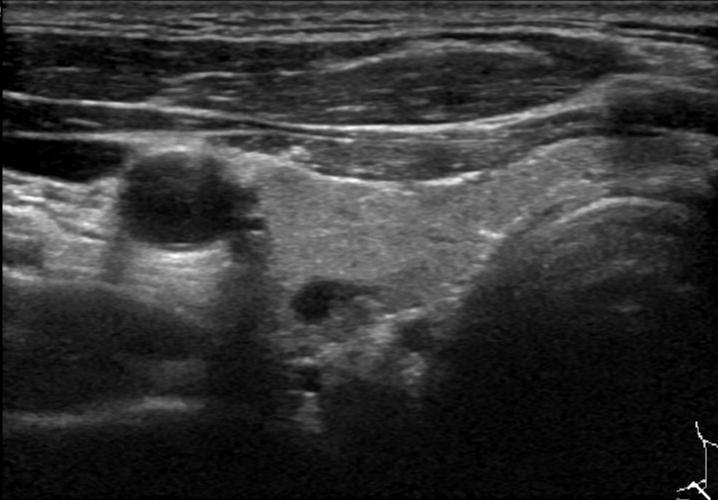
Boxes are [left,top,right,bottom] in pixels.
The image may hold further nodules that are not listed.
Neck ultrasound showing the thyroid, grey scale.
A benign thyroid nodule, confirmed by biopsy, at [276,265,382,333]. Its width is about a sixth of the image's.